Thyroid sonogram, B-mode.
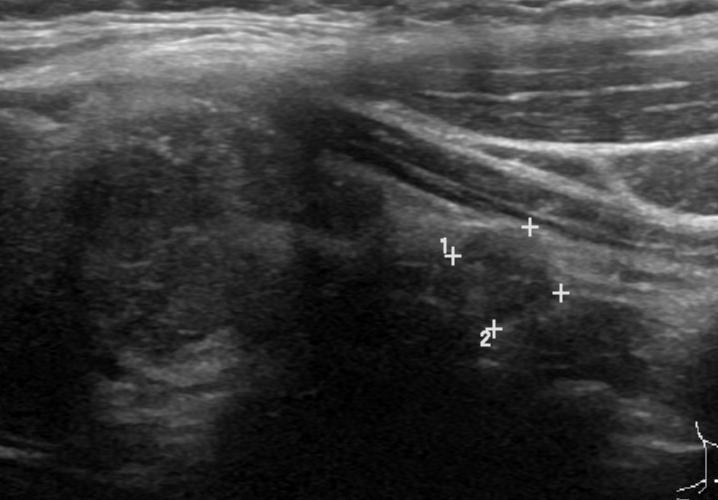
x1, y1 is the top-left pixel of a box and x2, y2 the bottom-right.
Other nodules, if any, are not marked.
Biopsy result: malignant
Nodule: (x1=458 y1=235 x2=554 y2=314)